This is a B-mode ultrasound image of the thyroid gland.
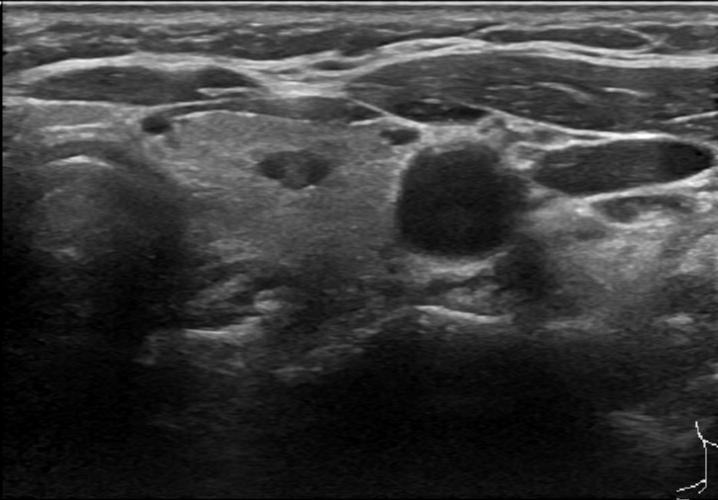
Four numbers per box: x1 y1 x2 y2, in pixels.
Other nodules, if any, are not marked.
Findings: There is a thyroid nodule at (251 136 343 193). It spans about an eighth of the image width.
Pathology: Benign.